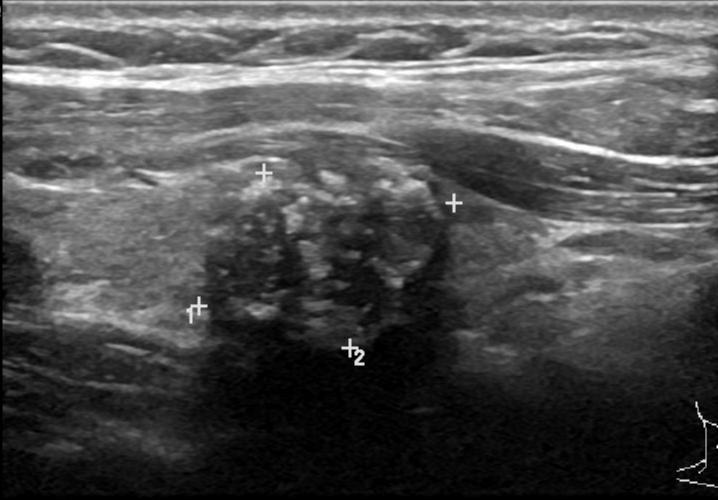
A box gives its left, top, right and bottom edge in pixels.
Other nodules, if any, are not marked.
Grey-scale thyroid ultrasound image.
Finding: A thyroid nodule occupies [203, 172, 454, 332]. Its width is about a third of the image's.
Outcome: Malignant nodule.